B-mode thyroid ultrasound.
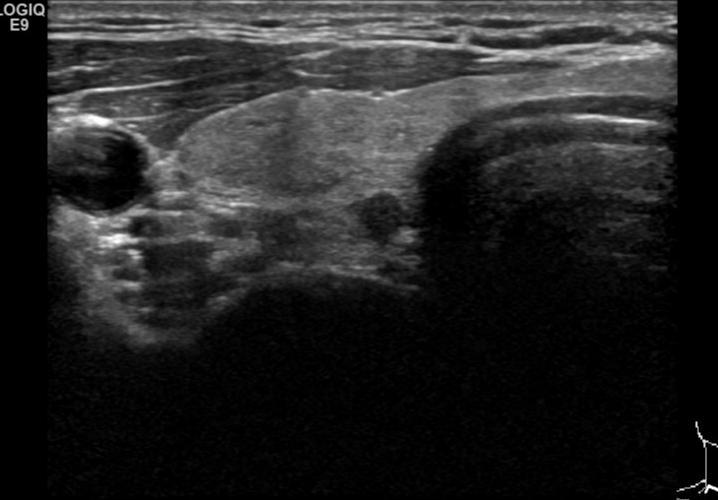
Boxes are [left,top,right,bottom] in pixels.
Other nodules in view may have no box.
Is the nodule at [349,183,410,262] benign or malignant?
Biopsy showed a malignant nodule.